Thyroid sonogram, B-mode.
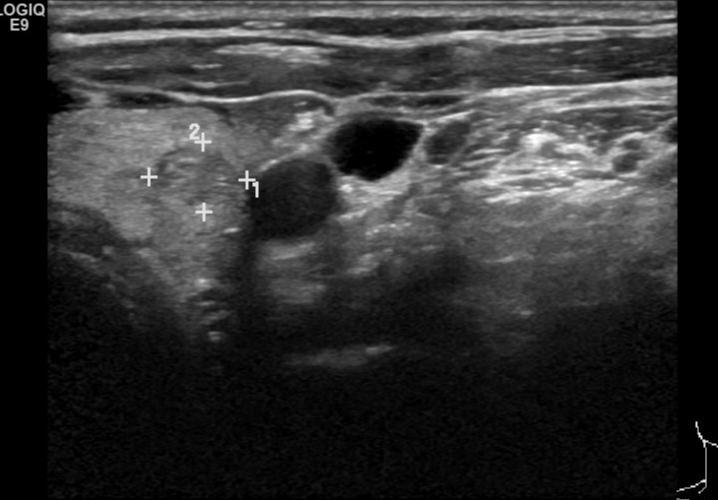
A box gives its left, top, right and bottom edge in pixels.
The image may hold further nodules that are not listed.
Biopsy result: benign
Nodule: [151, 140, 246, 208]